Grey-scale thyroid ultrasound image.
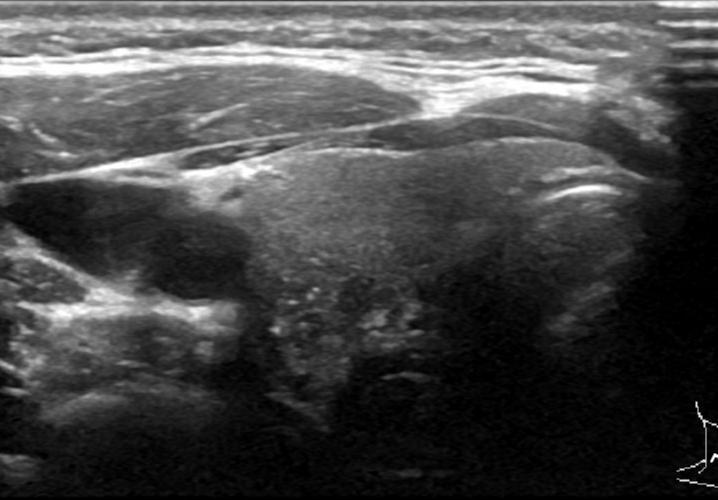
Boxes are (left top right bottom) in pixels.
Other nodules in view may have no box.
There is a thyroid nodule at (271 227 428 390). Its width is about a fifth of the image's. Malignant on biopsy.